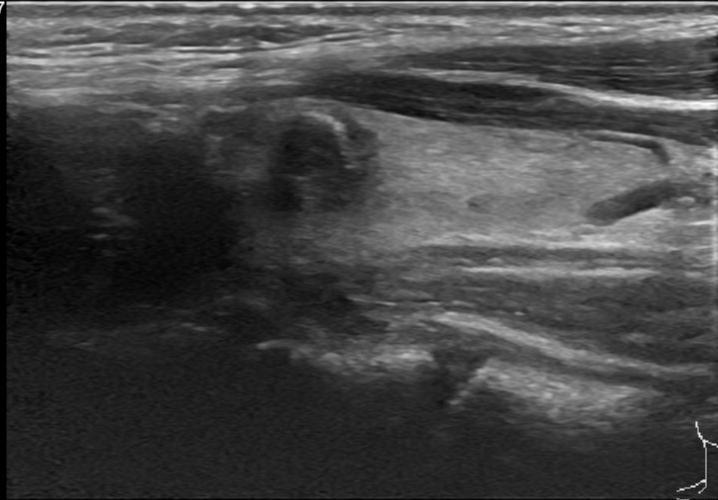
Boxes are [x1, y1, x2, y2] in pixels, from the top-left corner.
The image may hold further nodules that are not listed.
B-mode thyroid ultrasound.
{"nodules": [{"box": [243, 94, 385, 215]}], "biopsy": "malignant"}